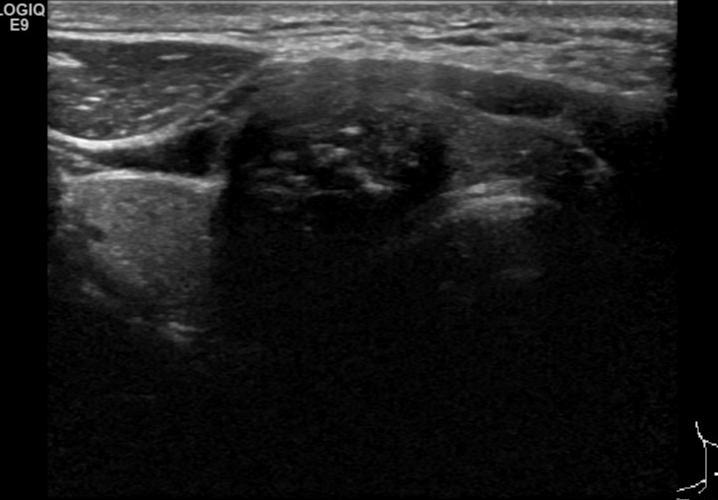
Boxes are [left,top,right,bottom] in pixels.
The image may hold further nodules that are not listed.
Grey-scale thyroid ultrasound image.
nodule box: [231,91,463,233]
biopsy: malignant